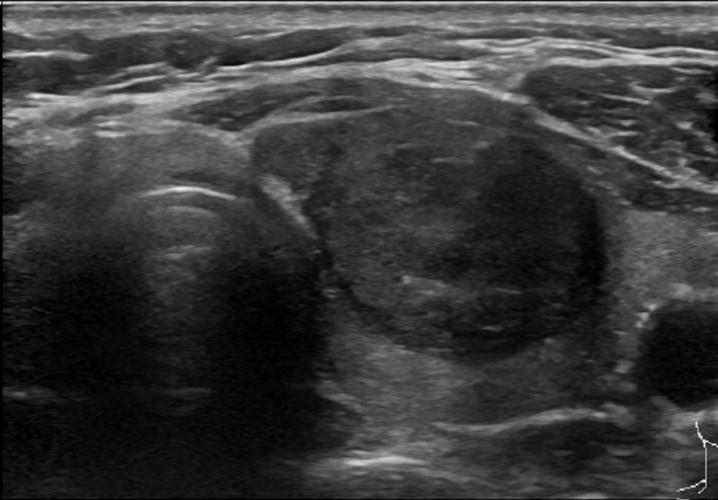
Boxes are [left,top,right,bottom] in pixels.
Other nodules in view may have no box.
Neck ultrasound showing the thyroid, grey scale.
Malignant nodule (biopsy-confirmed): [250,97,623,371]. It spans about half of the image width.